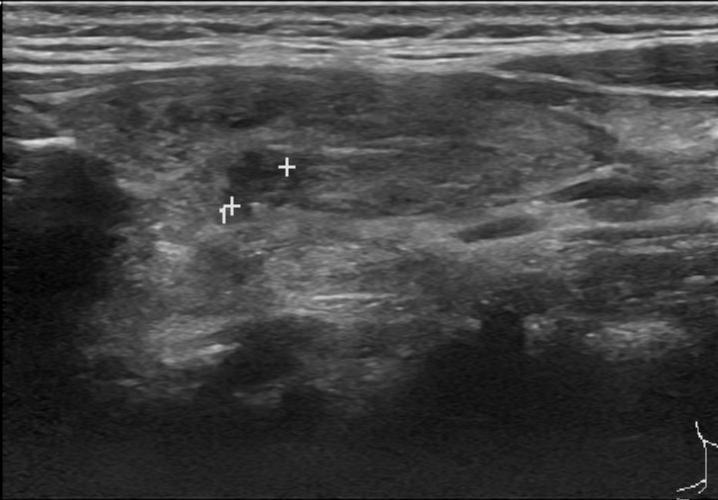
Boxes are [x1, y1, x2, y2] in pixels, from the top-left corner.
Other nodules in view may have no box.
Grey-scale thyroid ultrasound image.
nodule box: [221, 147, 294, 210]
biopsy: malignant